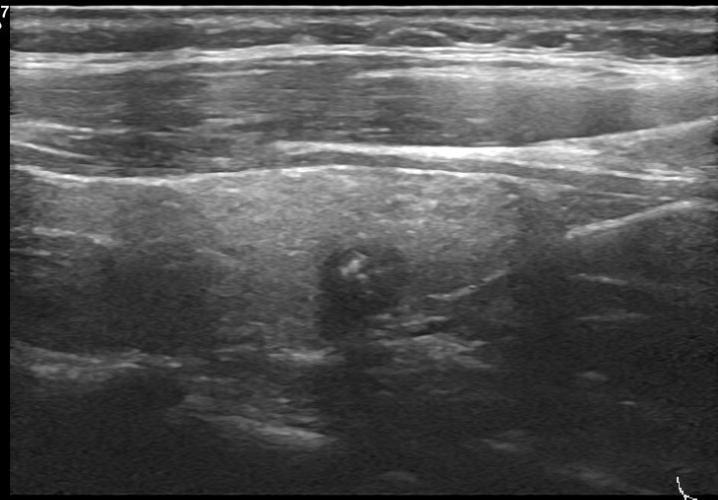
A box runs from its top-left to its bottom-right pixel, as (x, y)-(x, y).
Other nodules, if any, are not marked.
Grey-scale thyroid ultrasound image.
Nodule: (306, 234)-(415, 324)
Biopsy result: malignant